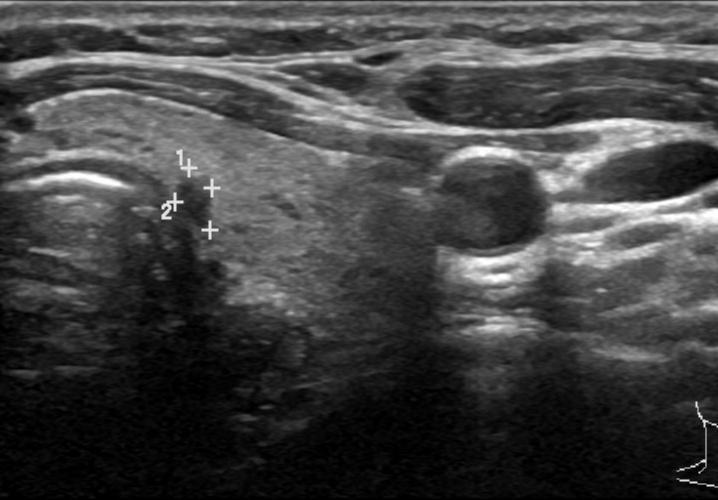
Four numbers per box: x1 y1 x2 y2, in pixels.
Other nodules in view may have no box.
This is a B-mode ultrasound image of the thyroid gland.
Findings: Thyroid nodule at (177 172 213 228).
Pathology: Malignant.